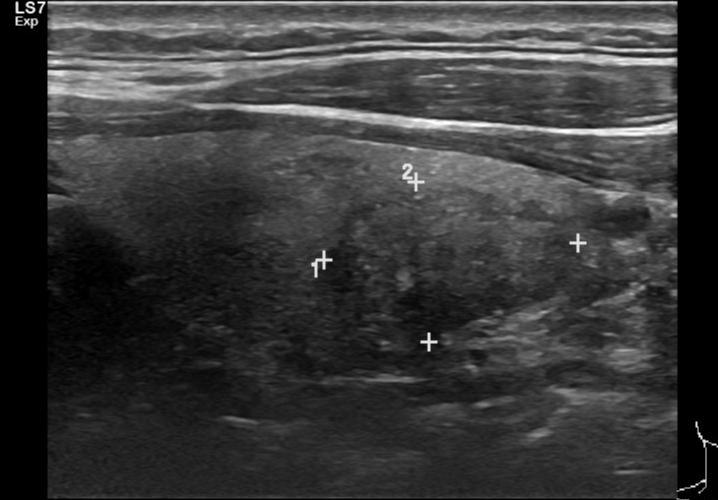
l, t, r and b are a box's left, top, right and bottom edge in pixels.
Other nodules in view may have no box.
B-mode thyroid ultrasound.
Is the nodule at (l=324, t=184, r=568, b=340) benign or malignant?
Malignant.